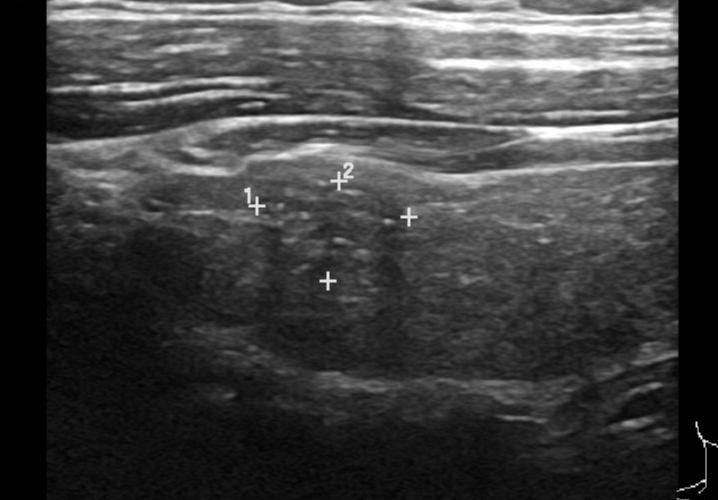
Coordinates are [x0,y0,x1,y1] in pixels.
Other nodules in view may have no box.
Grey-scale thyroid ultrasound image.
Finding: The nodule is at [268,179,400,274].
Outcome: Malignant.